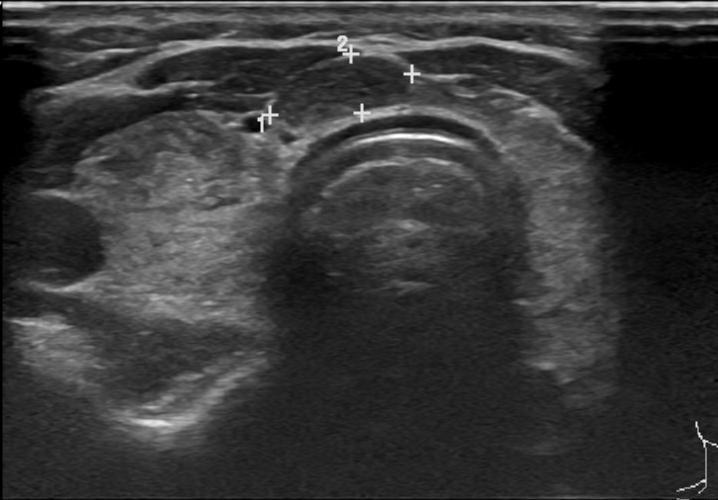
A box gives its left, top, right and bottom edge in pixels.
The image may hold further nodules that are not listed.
Neck ultrasound showing the thyroid, grey scale.
Nodule: [264, 58, 409, 126]
Biopsy result: benign